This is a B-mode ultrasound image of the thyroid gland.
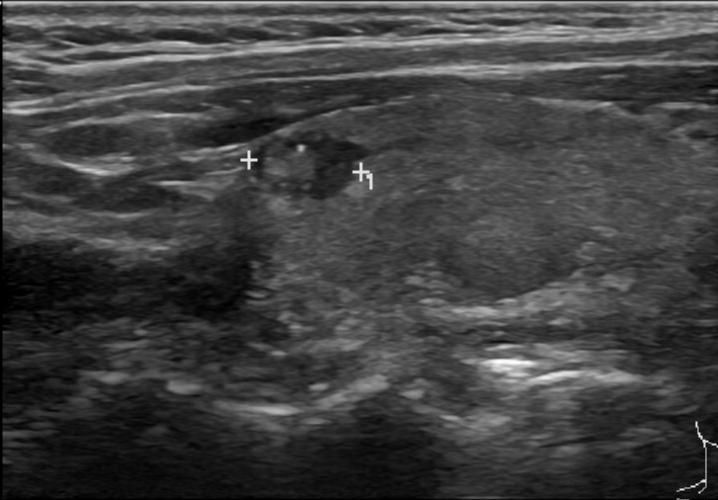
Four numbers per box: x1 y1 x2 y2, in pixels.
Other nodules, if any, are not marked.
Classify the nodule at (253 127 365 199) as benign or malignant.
Biopsy showed a malignant nodule.